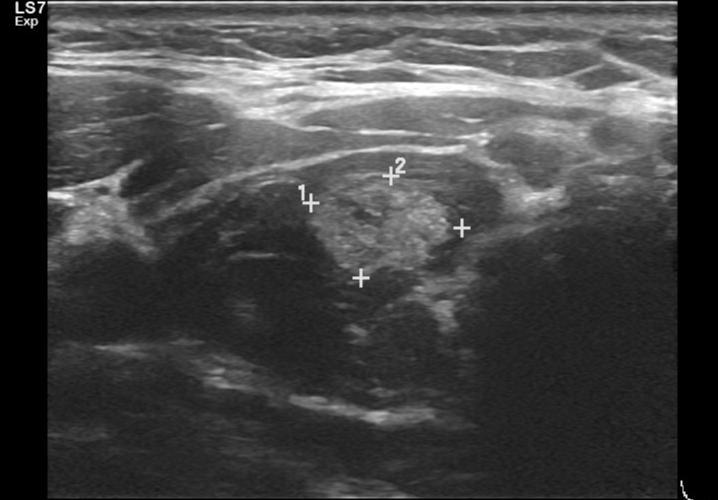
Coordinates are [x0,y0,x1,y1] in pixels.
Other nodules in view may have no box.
B-mode ultrasound of the thyroid.
FINDINGS
Thyroid nodule at [311,170,454,279]. Its width is about a fifth of the image's.
BIOPSY
Benign nodule.